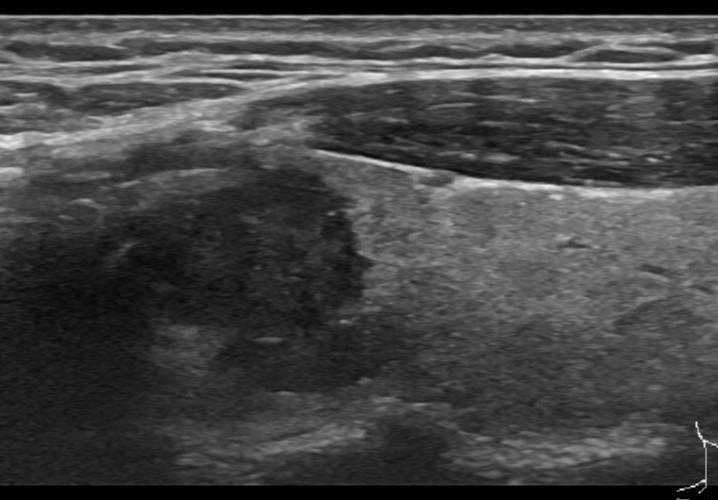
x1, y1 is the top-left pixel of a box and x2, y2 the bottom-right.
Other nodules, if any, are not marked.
Neck ultrasound showing the thyroid, grey scale.
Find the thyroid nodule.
(x1=110 y1=168 x2=397 y2=409)
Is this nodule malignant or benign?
Biopsy showed a malignant nodule.